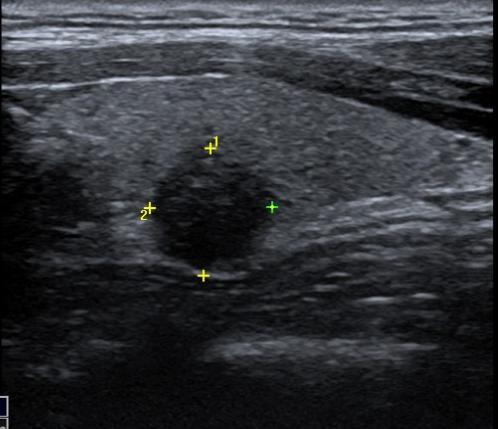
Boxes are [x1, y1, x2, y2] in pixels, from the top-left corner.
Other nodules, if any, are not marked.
Grey-scale thyroid ultrasound image.
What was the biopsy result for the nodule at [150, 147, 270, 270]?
It was malignant on biopsy.